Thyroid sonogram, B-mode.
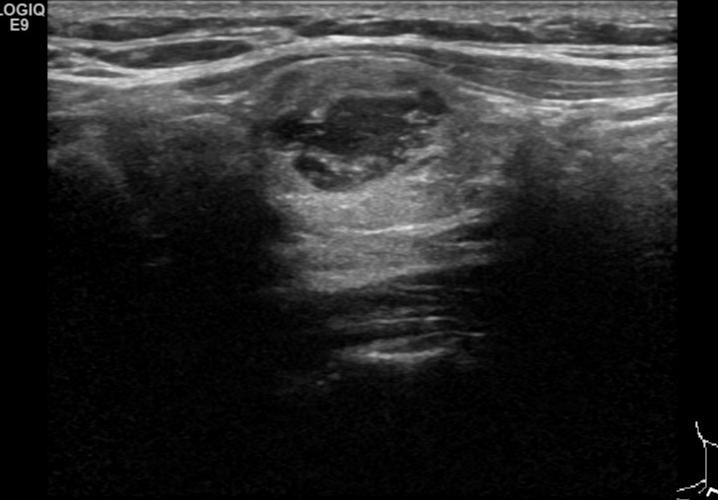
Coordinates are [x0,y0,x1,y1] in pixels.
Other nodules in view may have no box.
{"nodules": [{"box": [256,58,452,195]}], "biopsy": "malignant"}